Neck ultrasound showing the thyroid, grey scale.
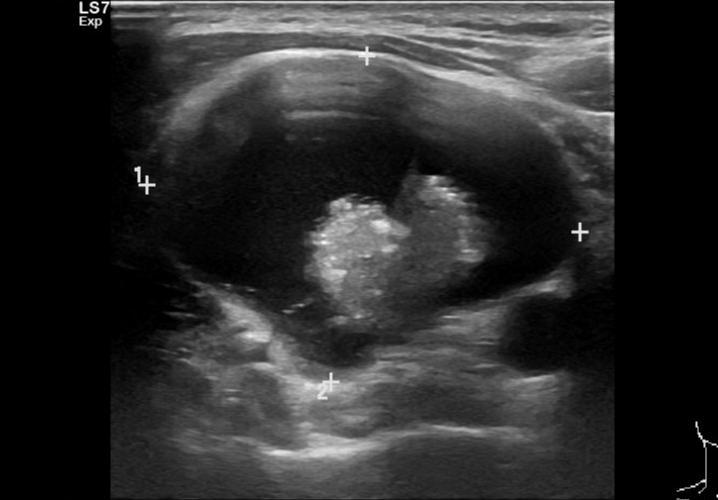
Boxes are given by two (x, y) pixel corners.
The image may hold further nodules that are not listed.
FINDINGS
Thyroid nodule at (151, 58)-(586, 375).
BIOPSY
Malignant.